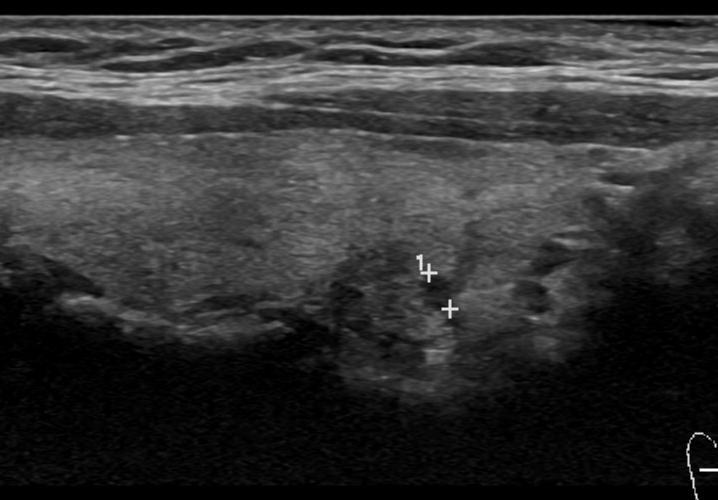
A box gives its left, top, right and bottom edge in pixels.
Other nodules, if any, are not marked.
B-mode thyroid ultrasound.
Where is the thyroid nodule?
[416, 270, 450, 308]
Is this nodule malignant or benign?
It was benign on biopsy.